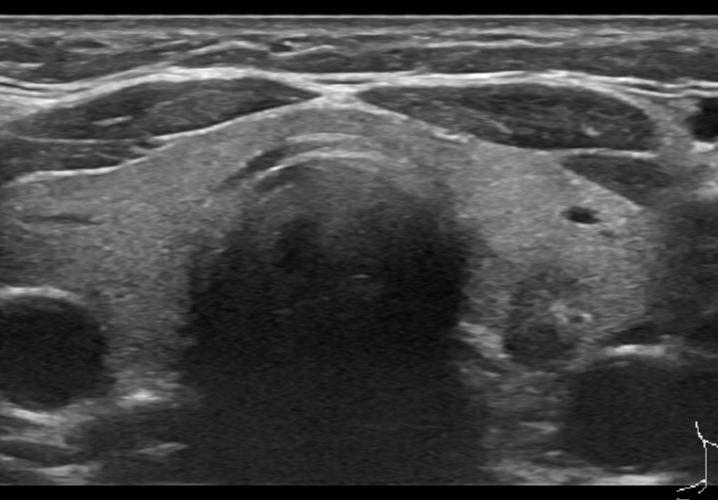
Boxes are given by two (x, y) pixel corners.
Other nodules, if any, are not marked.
B-mode ultrasound of the thyroid.
Biopsy-proven malignant nodule at (499, 257)-(585, 383).